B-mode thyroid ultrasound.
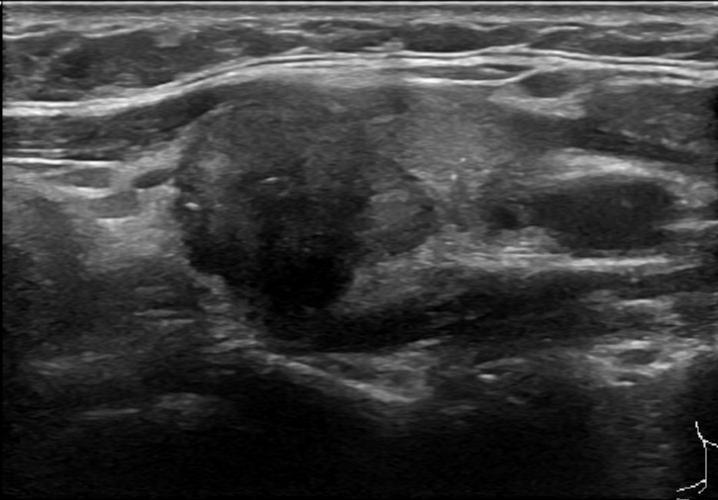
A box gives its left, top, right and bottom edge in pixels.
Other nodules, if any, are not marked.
At [160, 83, 456, 356] there is a thyroid nodule that proved malignant on biopsy.